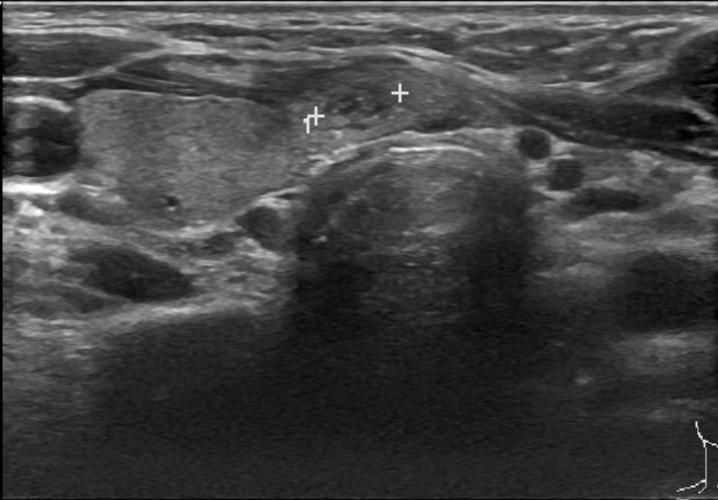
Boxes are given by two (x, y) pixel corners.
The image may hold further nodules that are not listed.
Thyroid sonogram, B-mode.
Biopsy result: malignant
Nodule: (321, 82)-(393, 138)